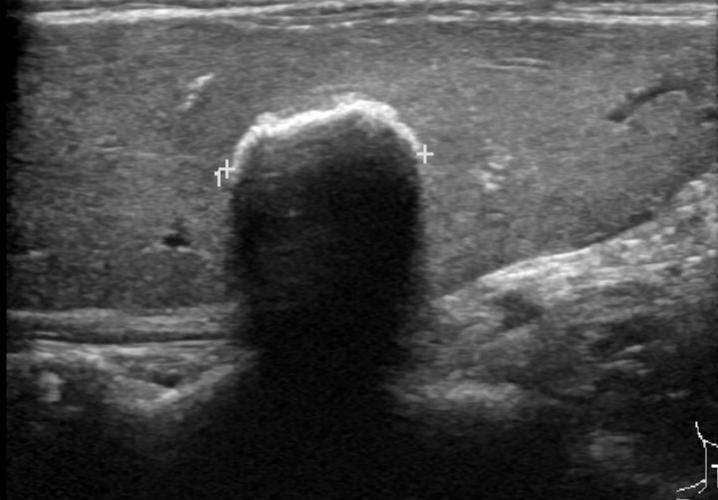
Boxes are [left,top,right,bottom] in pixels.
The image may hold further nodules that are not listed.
Still image from a thyroid ultrasound examination.
At [223,86,421,242] there is a thyroid nodule that proved benign on biopsy.